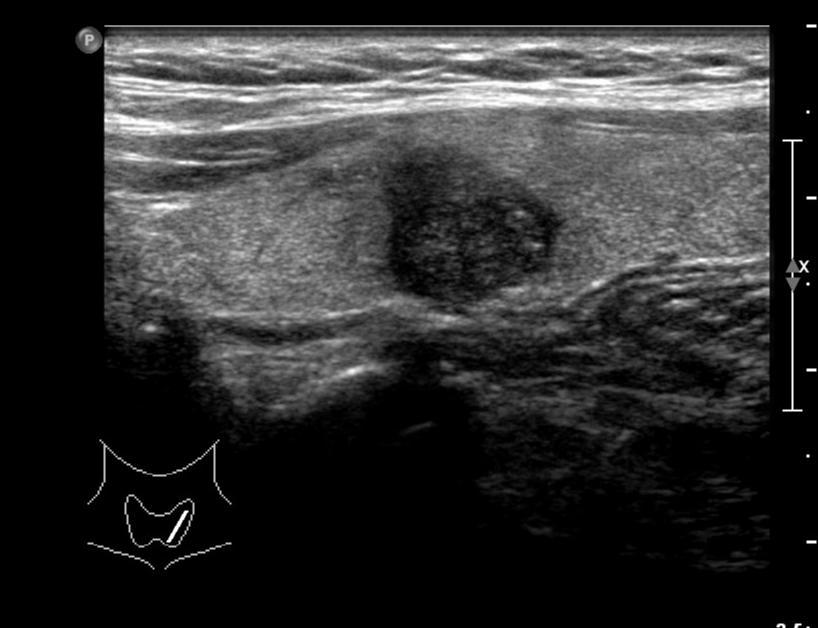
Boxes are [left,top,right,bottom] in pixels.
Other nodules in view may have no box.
Thyroid sonogram, B-mode.
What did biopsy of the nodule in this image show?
Malignant on biopsy.
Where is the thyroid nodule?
[365,132,575,307]